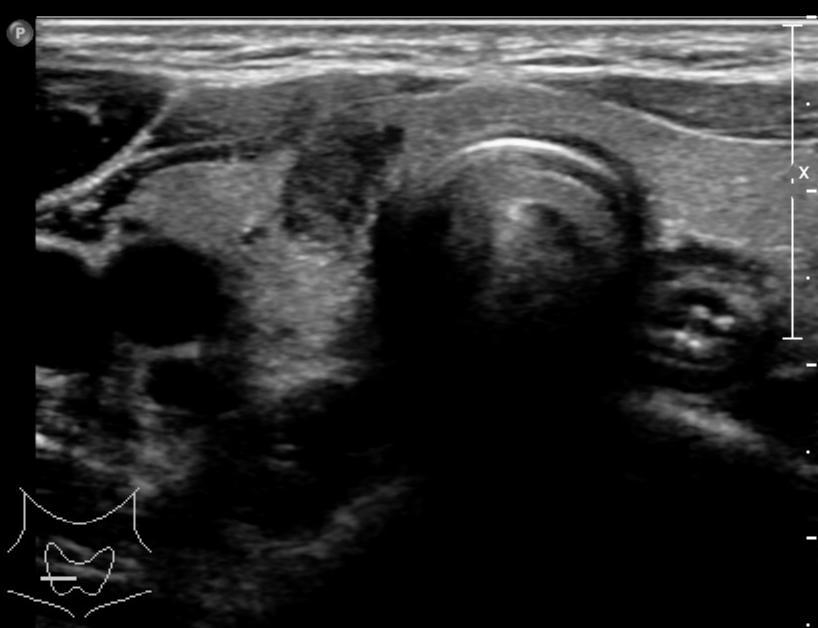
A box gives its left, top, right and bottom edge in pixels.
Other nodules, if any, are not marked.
B-mode thyroid ultrasound.
Ultrasound: A thyroid nodule is seen at [271, 108, 414, 247]. It spans about a sixth of the image width.
Biopsy: Malignant.